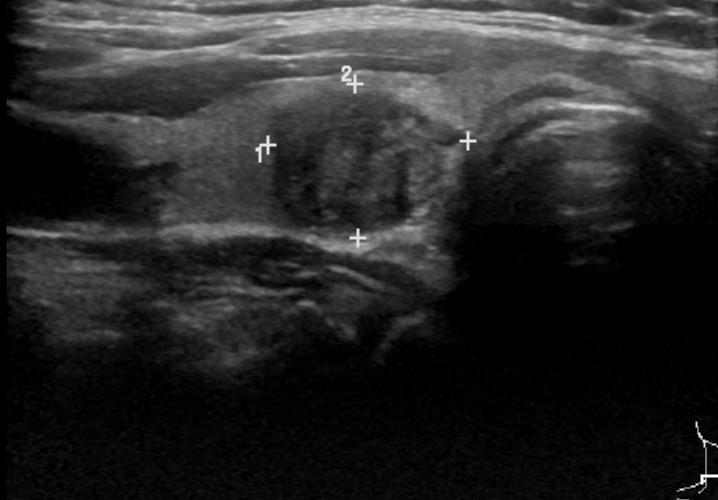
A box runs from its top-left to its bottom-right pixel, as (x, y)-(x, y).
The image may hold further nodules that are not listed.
Ultrasound of the thyroid gland, two-dimensional grey-scale view.
A thyroid nodule occupies (267, 86)-(453, 231). It spans about a quarter of the image width. Biopsy confirmed a malignant nodule.